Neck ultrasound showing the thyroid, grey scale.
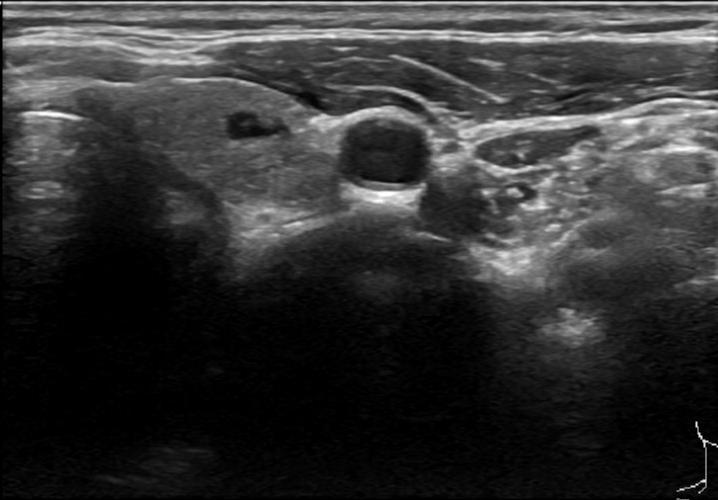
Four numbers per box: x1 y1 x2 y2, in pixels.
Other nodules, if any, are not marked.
Ultrasound: The nodule is at (214 98 295 145).
Biopsy: Benign.